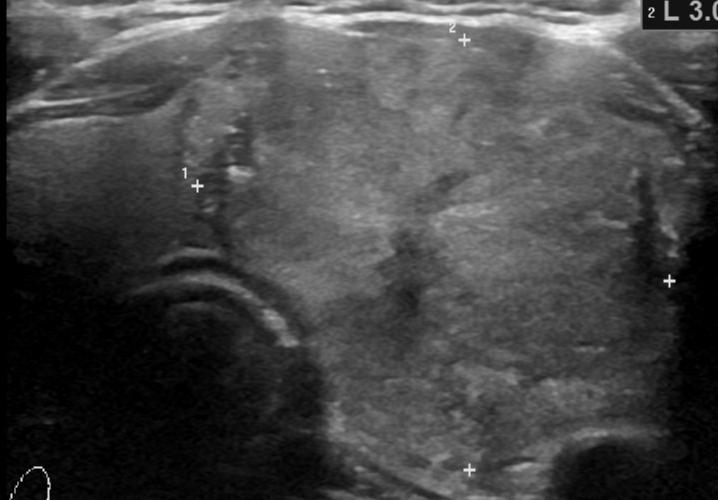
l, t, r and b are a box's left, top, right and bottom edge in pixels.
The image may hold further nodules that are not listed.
B-mode ultrasound of the thyroid.
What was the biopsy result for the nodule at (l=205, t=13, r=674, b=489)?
Biopsy showed a malignant nodule.